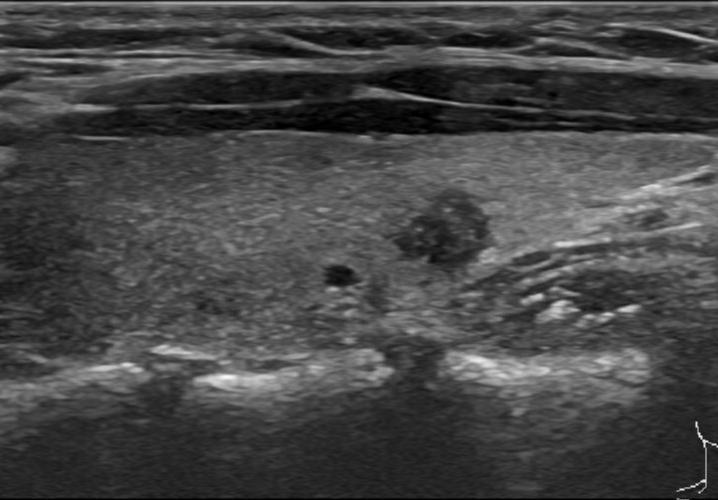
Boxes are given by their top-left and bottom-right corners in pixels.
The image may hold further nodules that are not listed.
B-mode thyroid ultrasound.
FINDINGS
The nodule is at (382,185) to (498,267). It spans about a sixth of the image width.
BIOPSY
Malignant nodule.